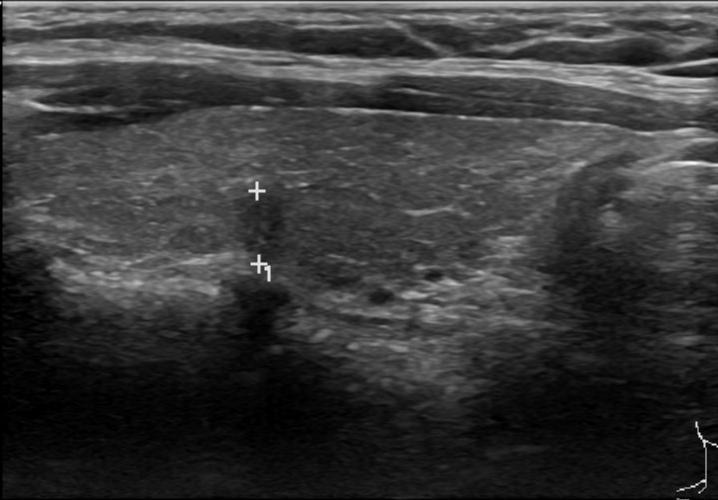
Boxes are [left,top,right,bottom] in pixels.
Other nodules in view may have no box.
B-mode ultrasound of the thyroid.
nodule box: [236,187,289,260]
biopsy: malignant